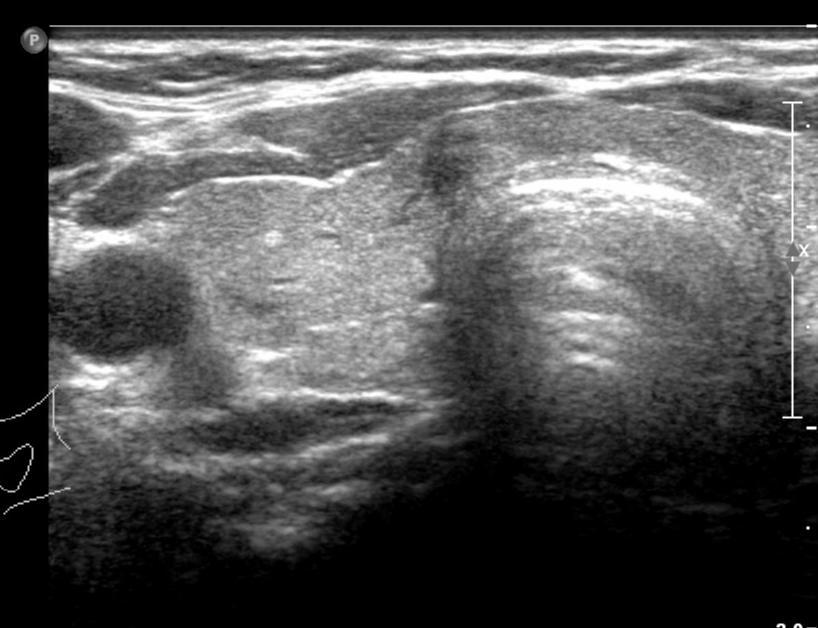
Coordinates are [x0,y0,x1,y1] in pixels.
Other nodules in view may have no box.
This is a B-mode ultrasound image of the thyroid gland.
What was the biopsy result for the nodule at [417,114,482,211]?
Biopsy showed a malignant nodule.